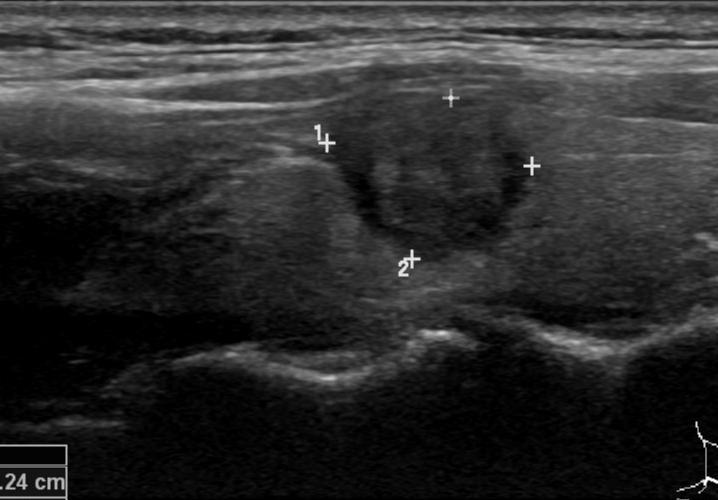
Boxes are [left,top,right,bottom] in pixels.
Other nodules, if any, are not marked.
Ultrasound of the thyroid gland, two-dimensional grey-scale view.
nodule box: [328,86,538,256]
biopsy: malignant